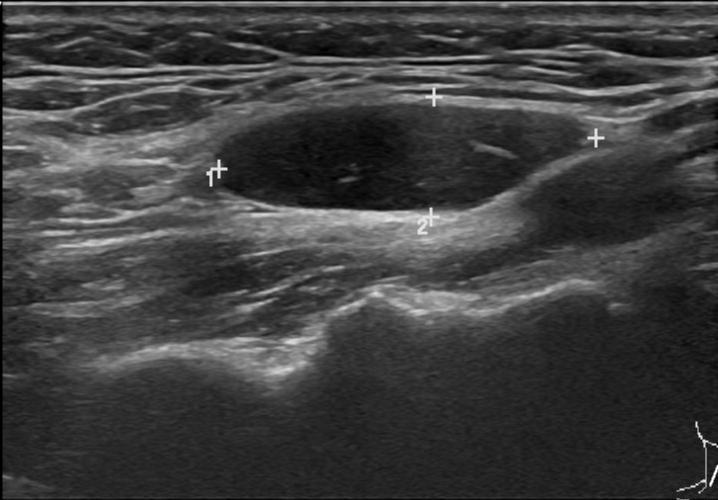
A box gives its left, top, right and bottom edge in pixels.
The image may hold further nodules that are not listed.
Still image from a thyroid ultrasound examination.
Finding: A nodule lies at [216, 95, 592, 221].
Outcome: Benign.